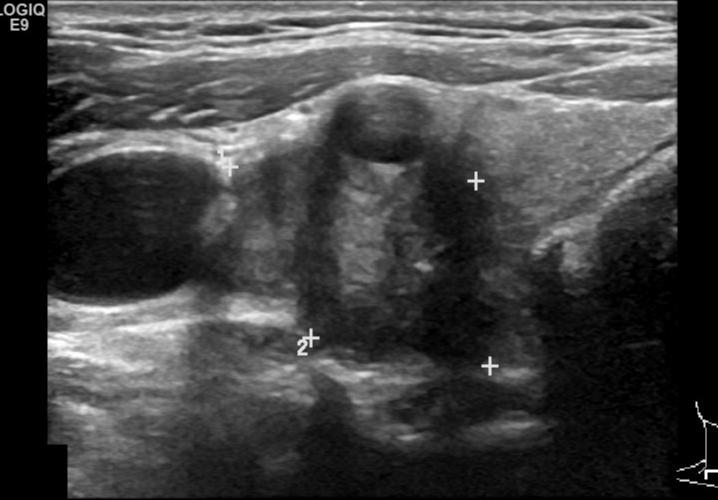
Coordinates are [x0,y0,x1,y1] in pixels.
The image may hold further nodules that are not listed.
B-mode ultrasound of the thyroid.
A nodule lies at [229,148,498,362]. Its width is about two fifths of the image's. Biopsy confirmed a malignant nodule.